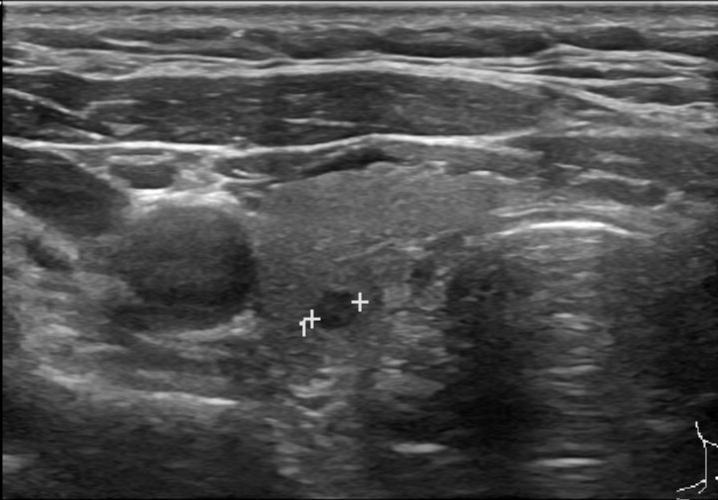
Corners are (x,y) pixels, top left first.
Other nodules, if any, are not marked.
Ultrasound of the thyroid gland, two-dimensional grey-scale view.
Biopsy-proven benign nodule at (313,288) to (356,333).